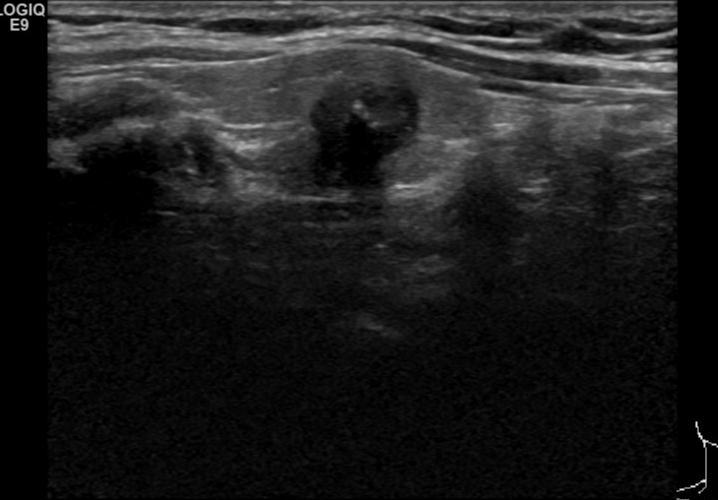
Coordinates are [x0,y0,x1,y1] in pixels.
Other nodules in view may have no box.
Neck ultrasound showing the thyroid, grey scale.
Location: [300,72,433,165]
Pathology: malignant